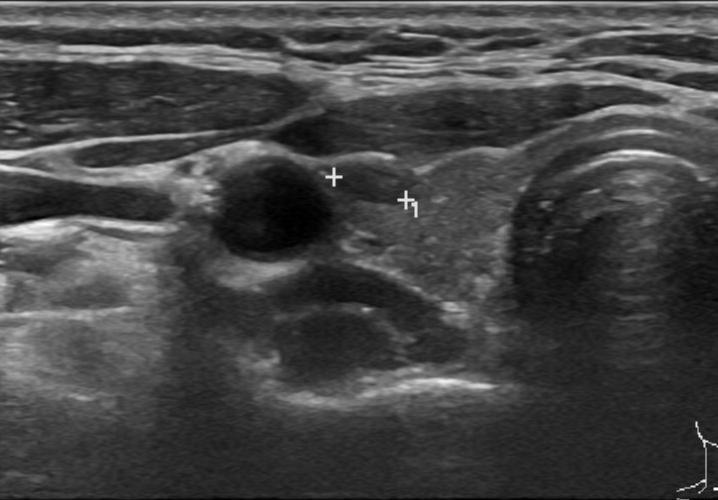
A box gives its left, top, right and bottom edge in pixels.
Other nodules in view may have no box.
Still image from a thyroid ultrasound examination.
{"nodules": [{"box": [337, 160, 397, 207]}], "biopsy": "benign"}